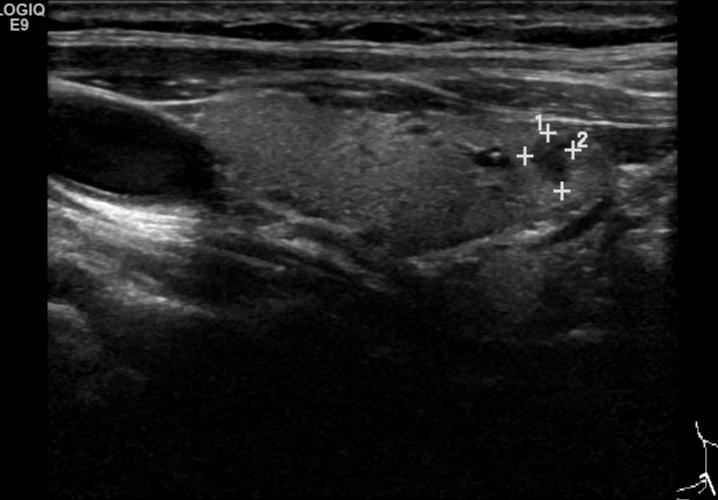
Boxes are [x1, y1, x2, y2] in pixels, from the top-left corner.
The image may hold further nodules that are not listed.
B-mode thyroid ultrasound.
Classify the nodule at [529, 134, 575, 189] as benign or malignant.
Benign on biopsy.